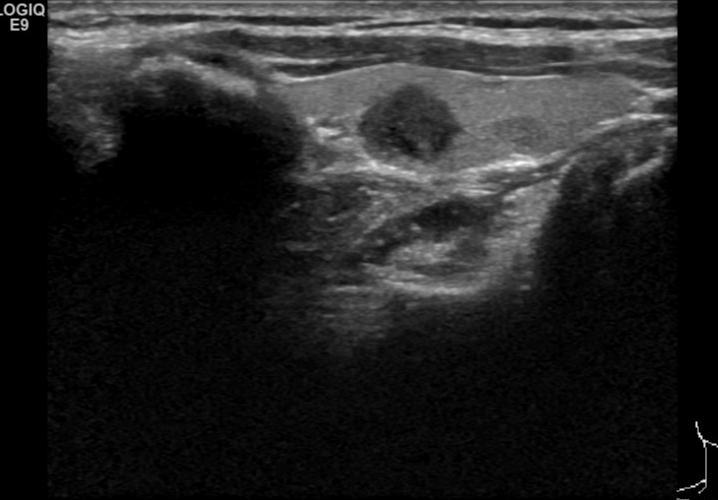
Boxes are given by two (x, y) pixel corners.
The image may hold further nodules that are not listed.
B-mode thyroid ultrasound.
At (345, 67)-(466, 171) there is a thyroid nodule that proved malignant on biopsy.